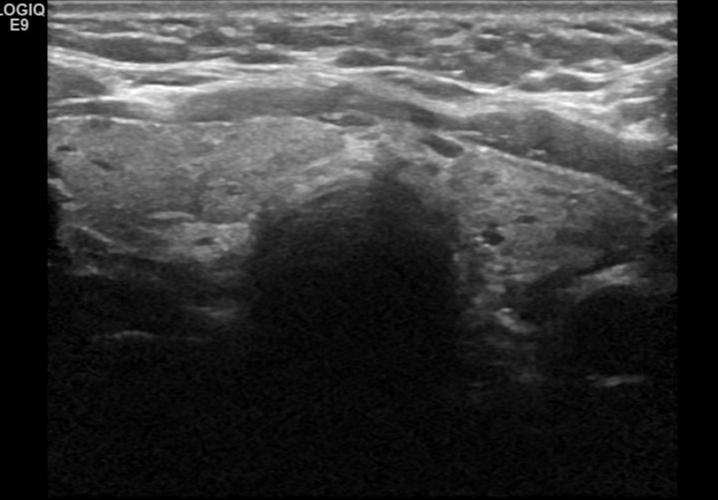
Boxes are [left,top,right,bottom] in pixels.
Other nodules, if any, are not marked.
B-mode thyroid ultrasound.
A thyroid nodule is seen at [180,163,268,233]. It was benign on biopsy.